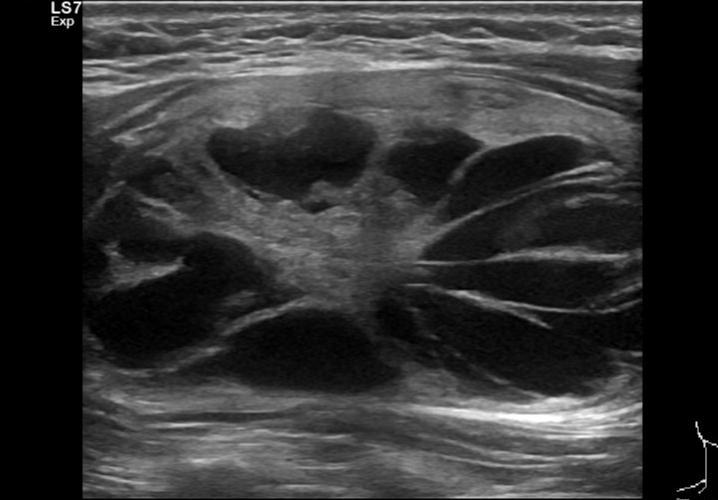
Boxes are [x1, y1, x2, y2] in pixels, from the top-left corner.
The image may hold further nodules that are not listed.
Grey-scale thyroid ultrasound image.
FINDINGS
A thyroid nodule is seen at [92, 81, 641, 425].
BIOPSY
Benign nodule.